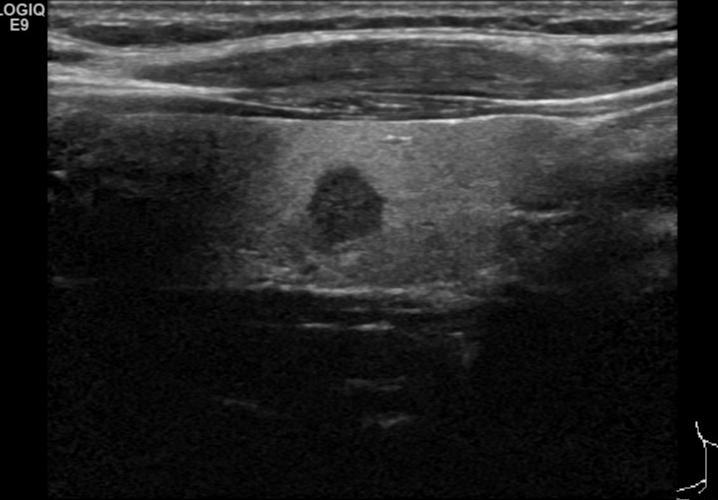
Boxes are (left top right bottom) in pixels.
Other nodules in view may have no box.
Grey-scale thyroid ultrasound image.
Nodule: (296 156 397 258)
Biopsy result: malignant